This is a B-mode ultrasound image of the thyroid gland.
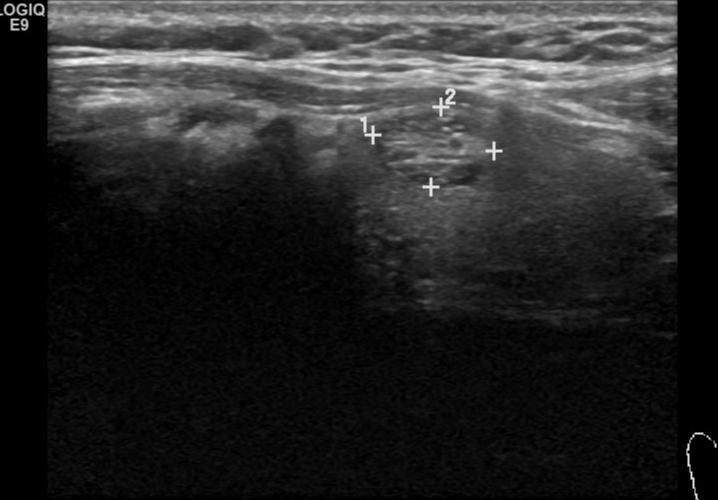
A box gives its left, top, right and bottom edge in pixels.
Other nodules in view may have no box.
There is a thyroid nodule at [378, 111, 493, 184]. Benign on biopsy.